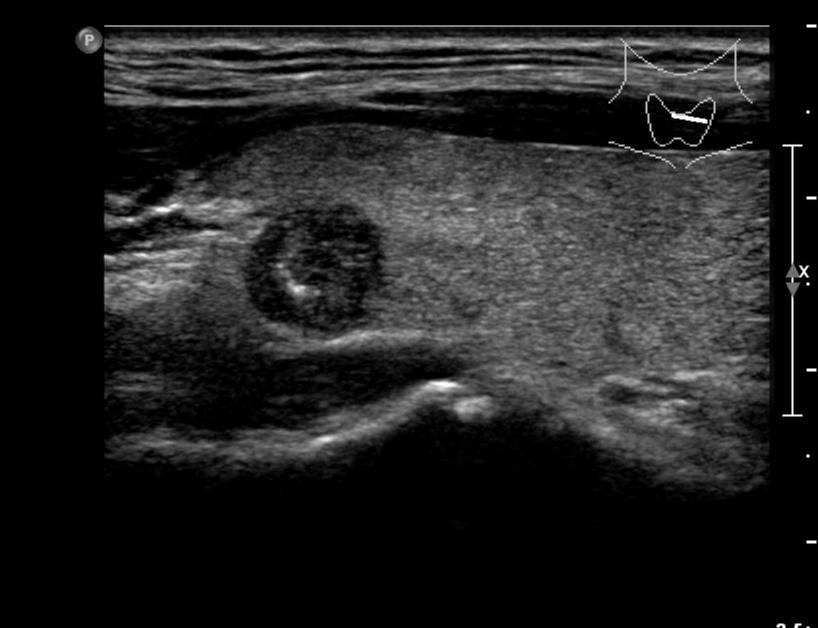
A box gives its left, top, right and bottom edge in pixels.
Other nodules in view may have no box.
Neck ultrasound showing the thyroid, grey scale.
A thyroid nodule occupies [236, 198, 391, 335]. Malignant on biopsy.